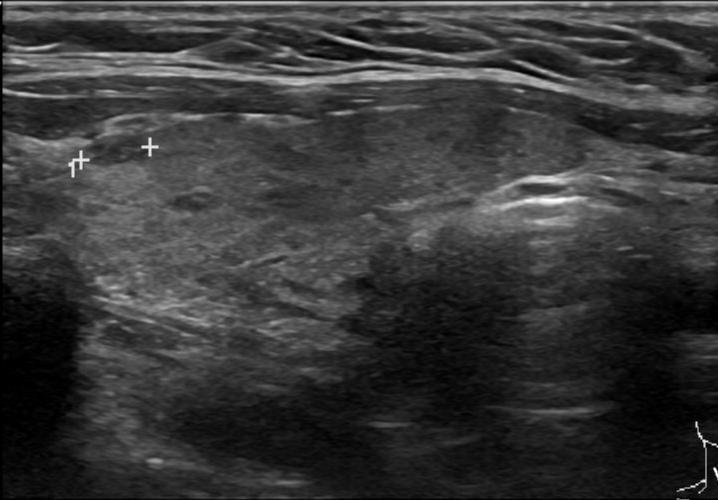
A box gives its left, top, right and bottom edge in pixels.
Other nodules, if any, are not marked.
Grey-scale thyroid ultrasound image.
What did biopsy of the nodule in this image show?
Benign on biopsy.
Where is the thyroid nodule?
The nodule is at [83, 130, 143, 171].